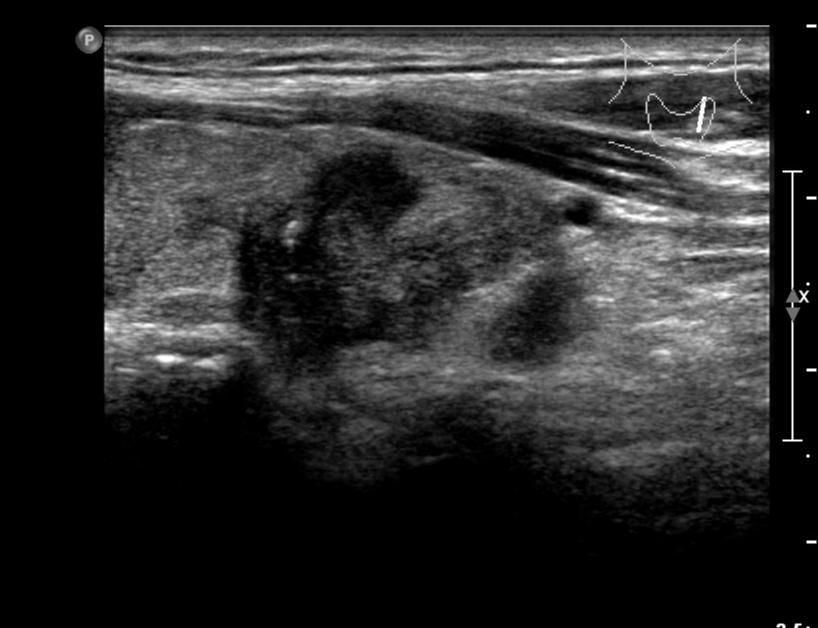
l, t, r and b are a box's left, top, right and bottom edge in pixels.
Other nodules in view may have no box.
This is a B-mode ultrasound image of the thyroid gland.
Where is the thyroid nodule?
(l=229, t=137, r=568, b=384)
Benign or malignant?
Biopsy showed a malignant nodule.